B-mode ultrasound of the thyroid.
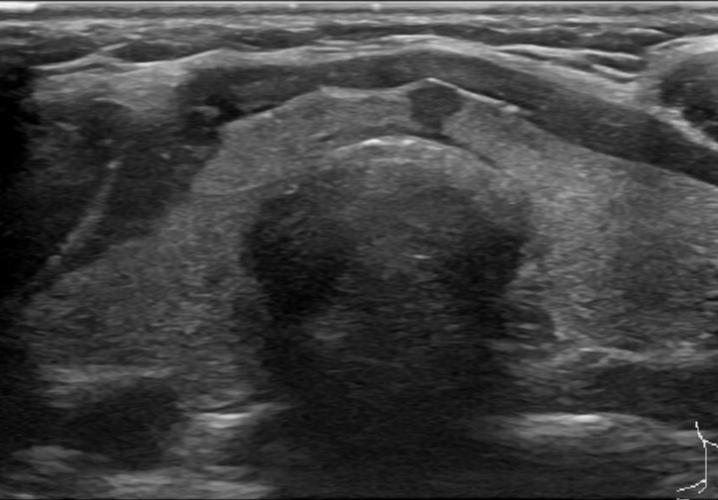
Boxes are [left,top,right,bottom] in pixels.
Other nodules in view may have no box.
Finding: Thyroid nodule at [389,69,473,144].
Outcome: Malignant nodule.